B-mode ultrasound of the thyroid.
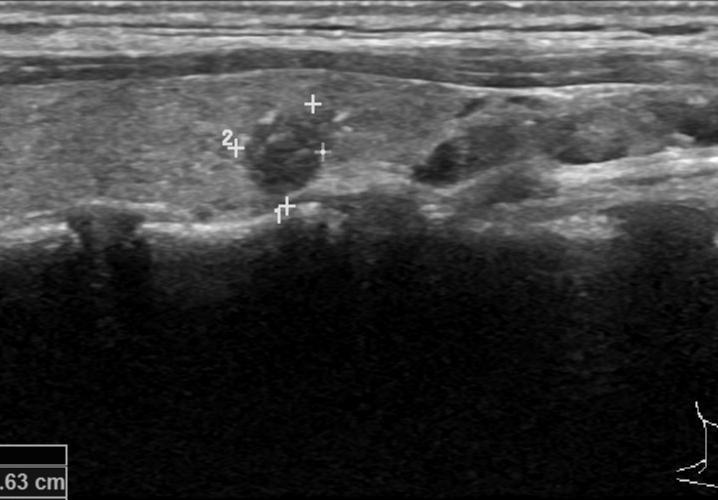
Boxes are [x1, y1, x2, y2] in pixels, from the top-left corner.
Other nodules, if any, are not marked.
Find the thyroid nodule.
The nodule is at [239, 100, 323, 196].
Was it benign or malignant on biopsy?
Malignant on biopsy.